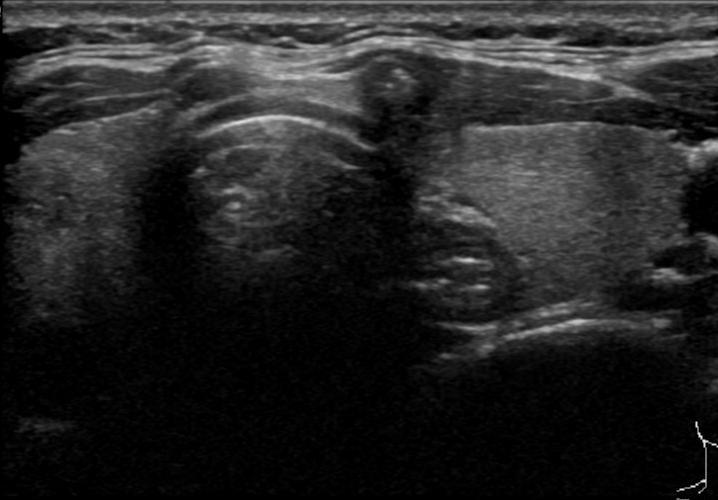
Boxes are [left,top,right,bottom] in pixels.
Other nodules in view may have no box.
Still image from a thyroid ultrasound examination.
{"nodules": [{"box": [341,47,454,142]}], "biopsy": "malignant"}